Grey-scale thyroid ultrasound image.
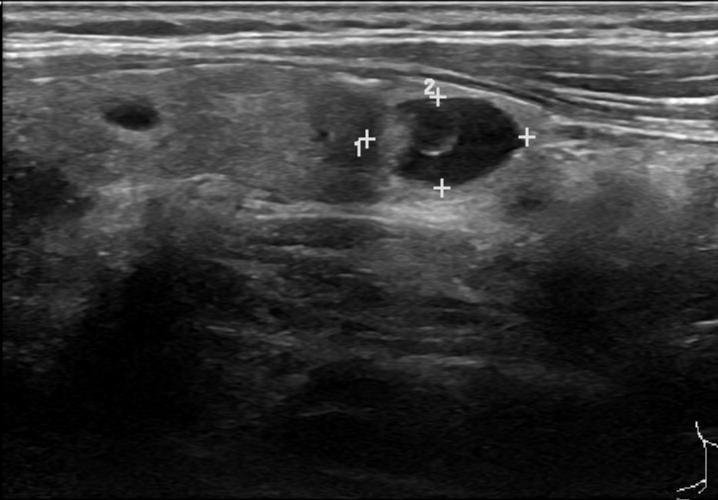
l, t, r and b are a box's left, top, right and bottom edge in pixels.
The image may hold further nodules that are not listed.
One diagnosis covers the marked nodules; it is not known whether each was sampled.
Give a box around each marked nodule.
(l=94, t=86, r=160, b=139); (l=366, t=97, r=524, b=185) (left to right).
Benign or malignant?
Recorded diagnosis for the nodules together: benign.